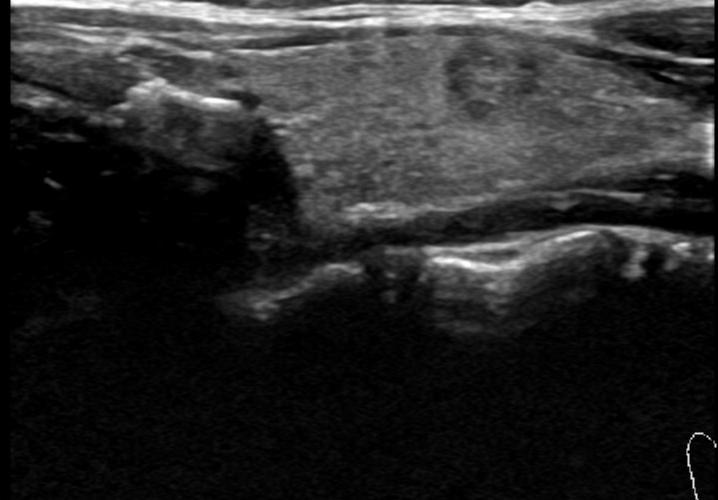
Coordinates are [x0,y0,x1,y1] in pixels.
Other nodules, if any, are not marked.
B-mode thyroid ultrasound.
{"nodules": [{"box": [434,26,553,126]}], "biopsy": "malignant"}